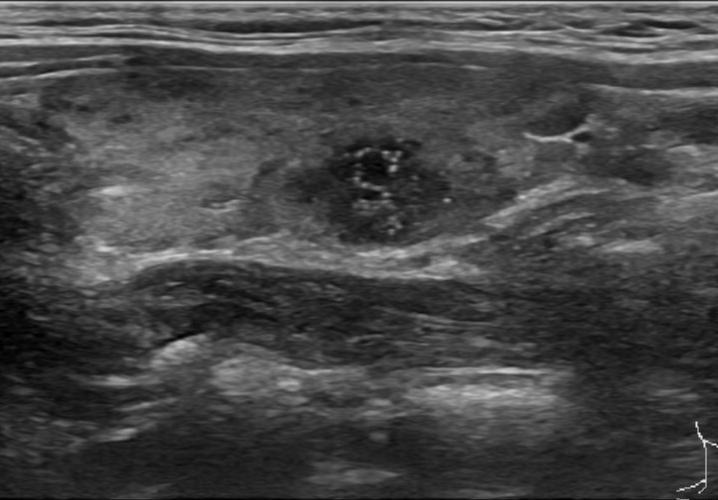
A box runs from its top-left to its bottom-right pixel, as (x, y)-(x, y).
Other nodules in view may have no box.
Ultrasound of the thyroid gland, two-dimensional grey-scale view.
A thyroid nodule is seen at (292, 126)-(454, 252). It spans about a quarter of the image width. Biopsy showed it to be malignant.